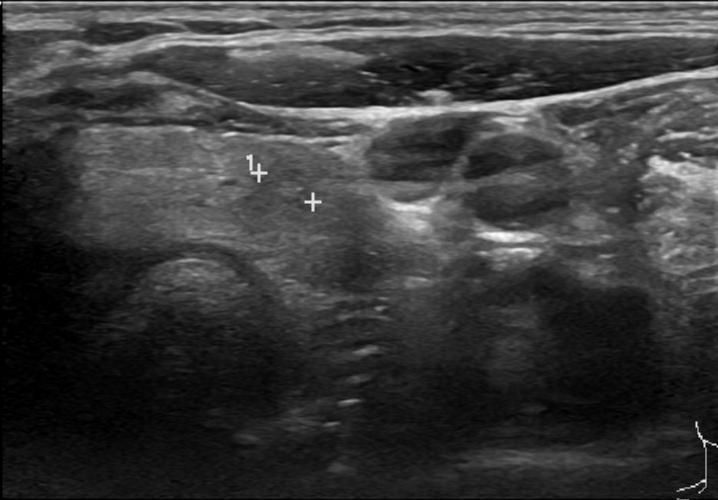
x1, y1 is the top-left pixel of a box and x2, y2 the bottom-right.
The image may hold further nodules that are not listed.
Thyroid sonogram, B-mode.
A thyroid nodule occupies (x1=268 y1=163 x2=308 y2=206). The biopsy-confirmed diagnosis is benign.